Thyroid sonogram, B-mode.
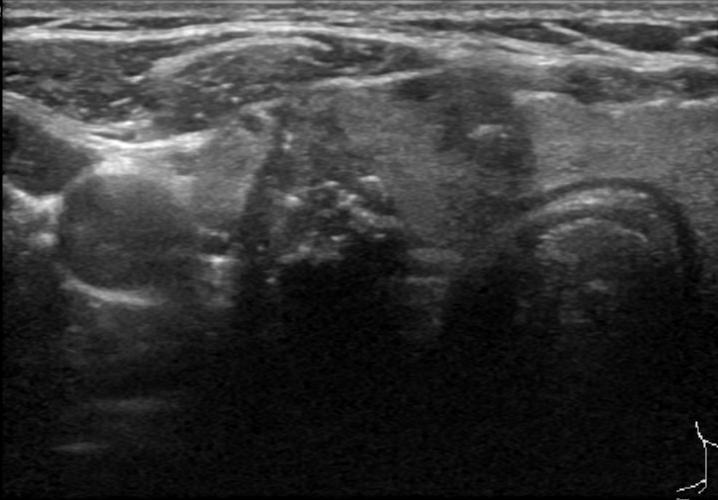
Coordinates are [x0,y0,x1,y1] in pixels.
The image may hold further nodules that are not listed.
{"nodules": [{"box": [433,74,540,180]}], "biopsy": "malignant"}